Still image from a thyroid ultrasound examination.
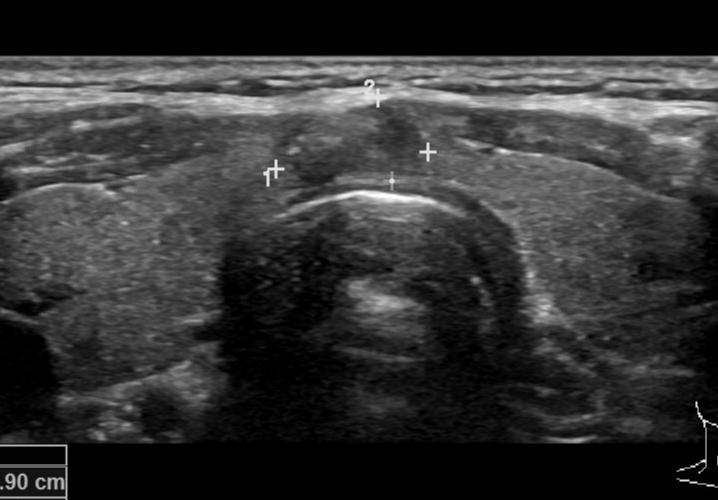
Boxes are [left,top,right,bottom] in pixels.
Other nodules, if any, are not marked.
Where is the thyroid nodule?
At [279,95,418,188].
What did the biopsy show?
Malignant.